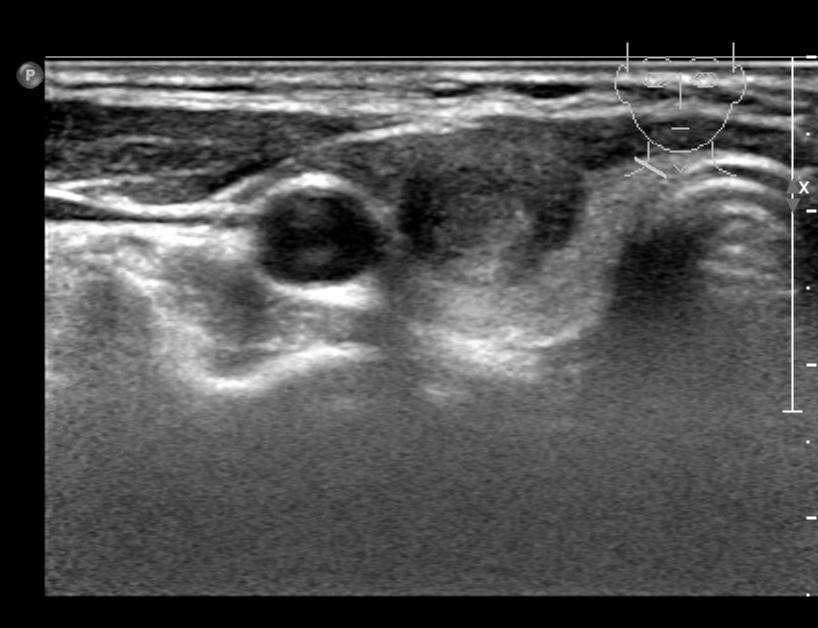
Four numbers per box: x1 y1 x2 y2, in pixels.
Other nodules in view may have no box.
B-mode ultrasound of the thyroid.
FINDINGS
The nodule is at (397 129 594 295). It spans about a quarter of the image width.
BIOPSY
Malignant.